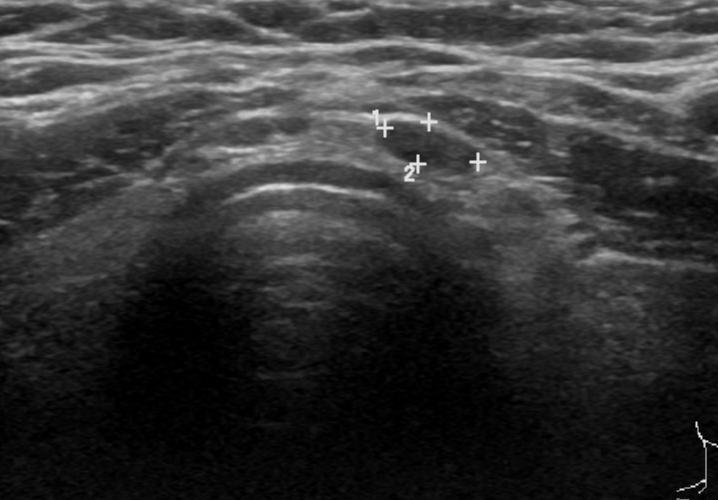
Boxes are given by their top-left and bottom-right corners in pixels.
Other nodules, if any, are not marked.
This is a B-mode ultrasound image of the thyroid gland.
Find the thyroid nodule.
At (384,117) to (479,175).
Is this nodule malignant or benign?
It was benign on biopsy.